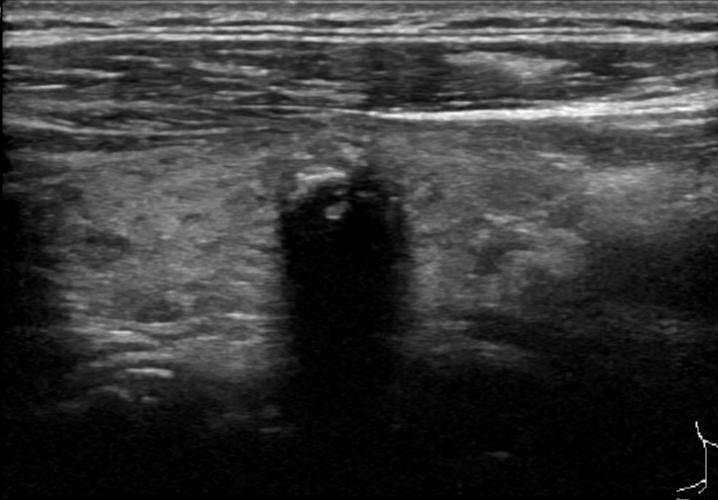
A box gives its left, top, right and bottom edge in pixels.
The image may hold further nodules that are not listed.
Neck ultrasound showing the thyroid, grey scale.
Finding: A thyroid nodule is seen at [268, 133, 418, 266].
Outcome: Malignant.